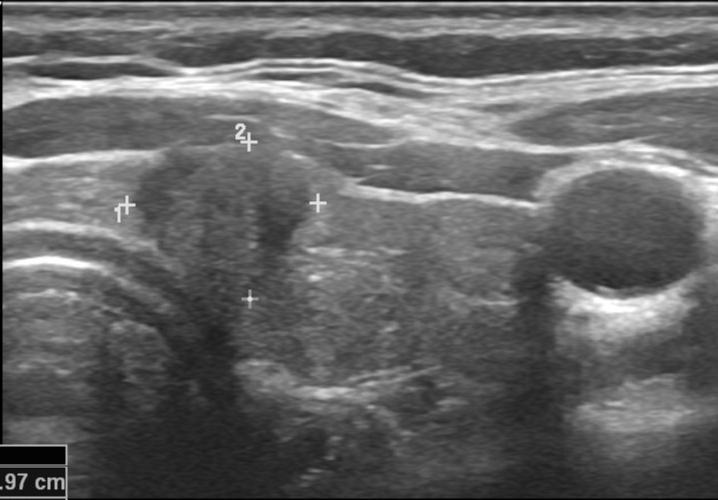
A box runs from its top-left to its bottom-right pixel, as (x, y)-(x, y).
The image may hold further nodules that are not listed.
B-mode thyroid ultrasound.
A malignant thyroid nodule, confirmed by biopsy, at (136, 135)-(309, 295). It spans about a quarter of the image width.